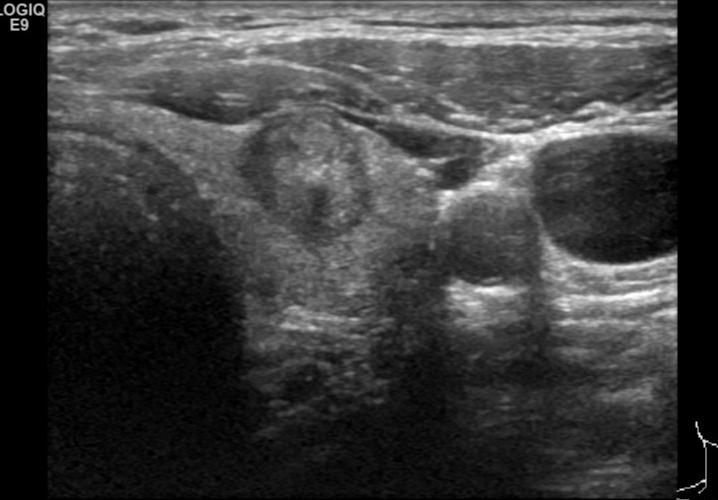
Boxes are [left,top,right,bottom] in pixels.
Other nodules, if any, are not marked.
Neck ultrasound showing the thyroid, grey scale.
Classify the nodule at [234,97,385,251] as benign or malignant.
Biopsy showed a malignant nodule.